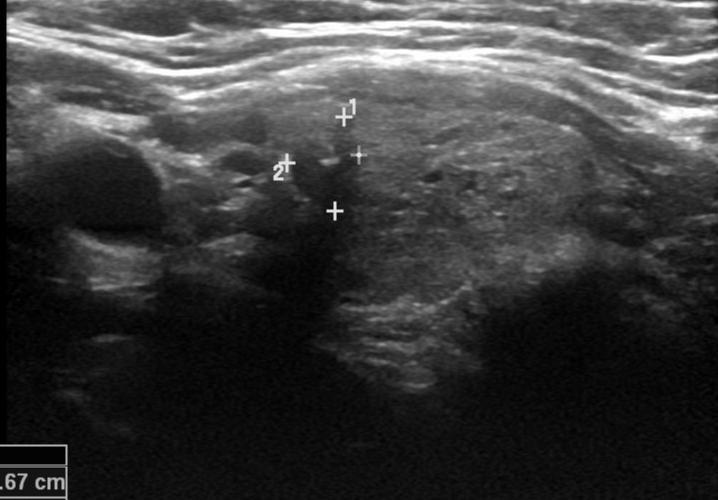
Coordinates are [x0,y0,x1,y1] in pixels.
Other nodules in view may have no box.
Still image from a thyroid ultrasound examination.
Biopsy result: malignant
Nodule: [290,116,357,198]